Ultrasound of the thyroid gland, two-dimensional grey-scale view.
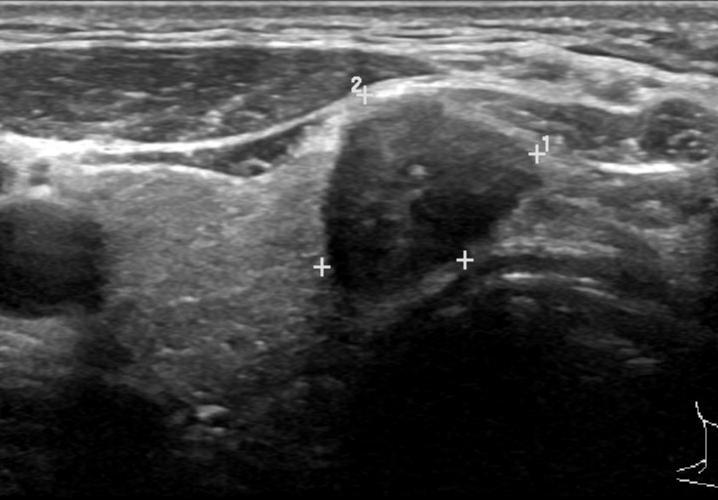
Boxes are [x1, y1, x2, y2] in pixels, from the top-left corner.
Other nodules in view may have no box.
{"nodules": [{"box": [324, 102, 541, 297]}], "biopsy": "malignant"}